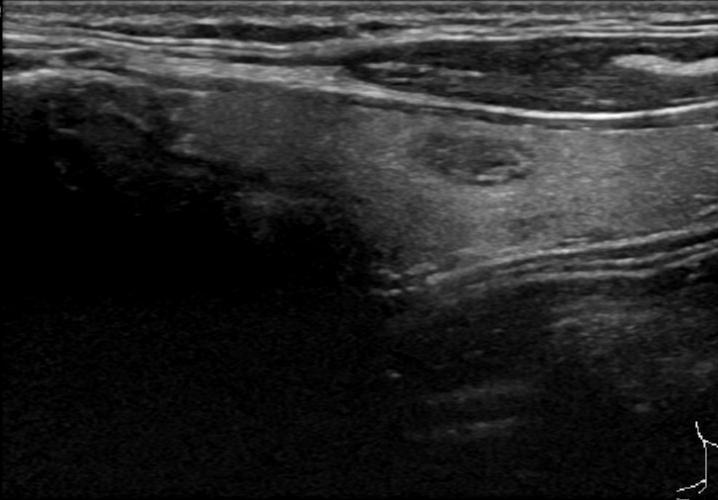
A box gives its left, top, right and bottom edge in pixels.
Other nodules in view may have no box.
B-mode thyroid ultrasound.
{"nodules": [{"box": [397, 119, 541, 194]}], "biopsy": "benign"}